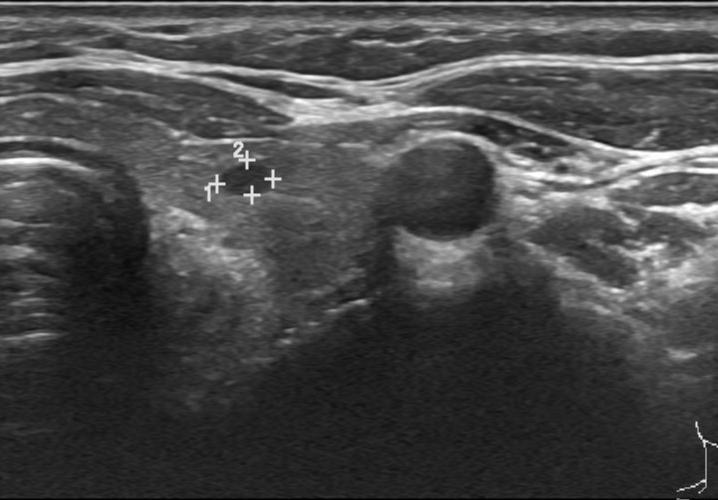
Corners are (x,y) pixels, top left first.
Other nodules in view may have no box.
Neck ultrasound showing the thyroid, grey scale.
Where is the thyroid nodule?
The nodule is at (219,159) to (268,196).
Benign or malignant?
Benign on biopsy.